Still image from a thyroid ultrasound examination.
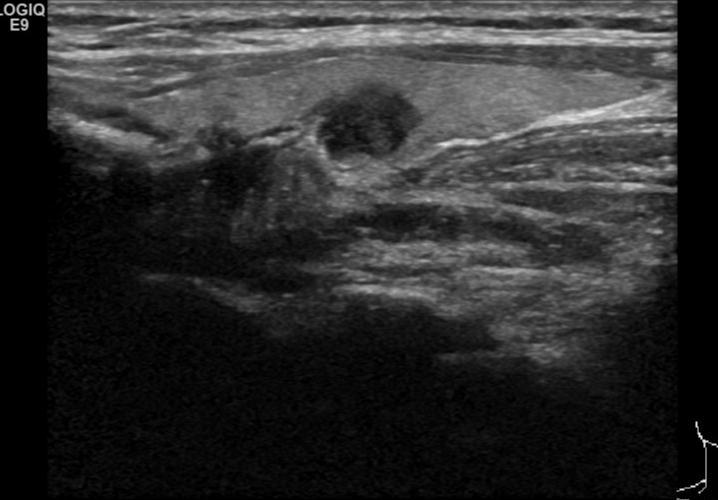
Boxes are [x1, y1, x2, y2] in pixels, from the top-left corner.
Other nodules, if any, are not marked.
The nodule is at [307, 76, 422, 165]. Biopsy showed it to be malignant.